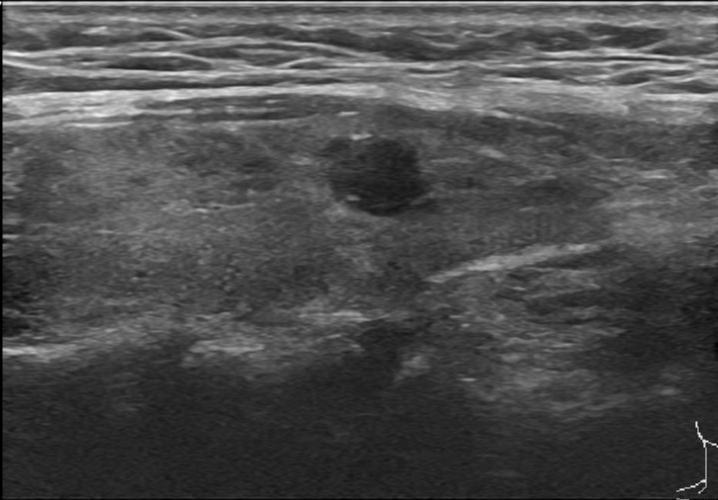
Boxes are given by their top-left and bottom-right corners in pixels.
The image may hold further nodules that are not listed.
Ultrasound of the thyroid gland, two-dimensional grey-scale view.
A thyroid nodule is seen at (321,131) to (433,225). It spans about a sixth of the image width. The biopsy-confirmed diagnosis is malignant.